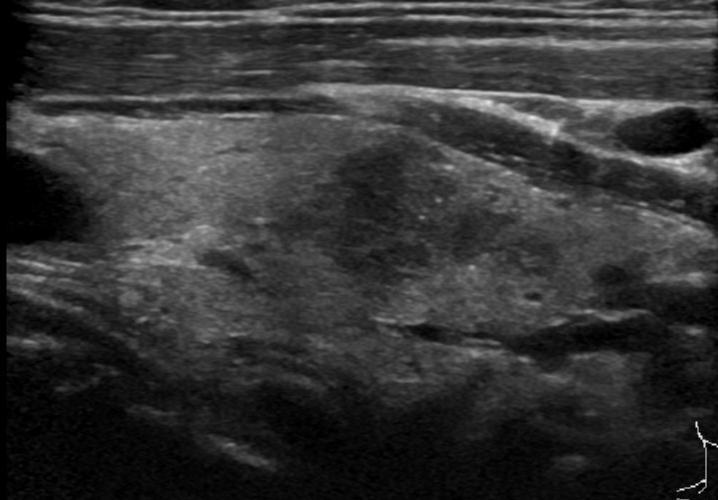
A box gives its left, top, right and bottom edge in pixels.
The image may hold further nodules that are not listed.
Grey-scale thyroid ultrasound image.
{"nodules": [{"box": [285, 123, 531, 308]}], "biopsy": "malignant"}